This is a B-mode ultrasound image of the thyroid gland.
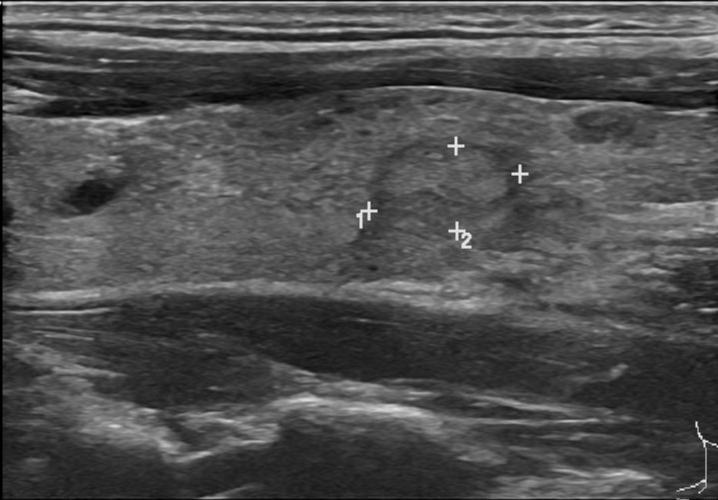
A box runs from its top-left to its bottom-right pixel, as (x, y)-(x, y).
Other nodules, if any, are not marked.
Location: (369, 143)-(514, 228)
Pathology: benign